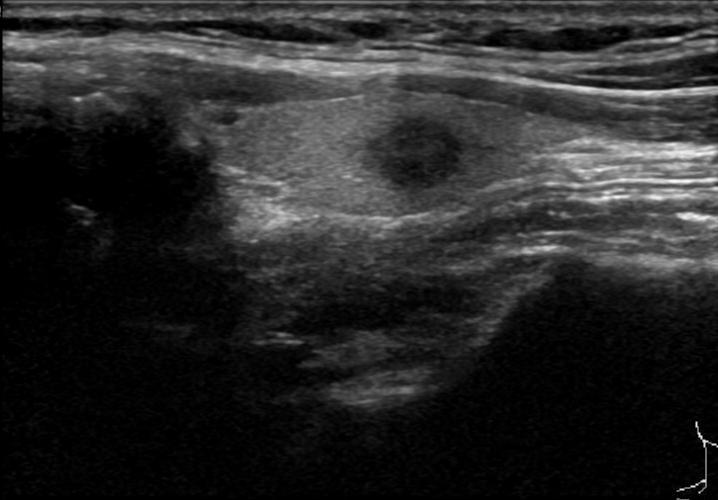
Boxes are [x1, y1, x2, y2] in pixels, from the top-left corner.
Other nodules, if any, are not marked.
B-mode thyroid ultrasound.
Pathology: malignant
Location: [345, 102, 489, 199]